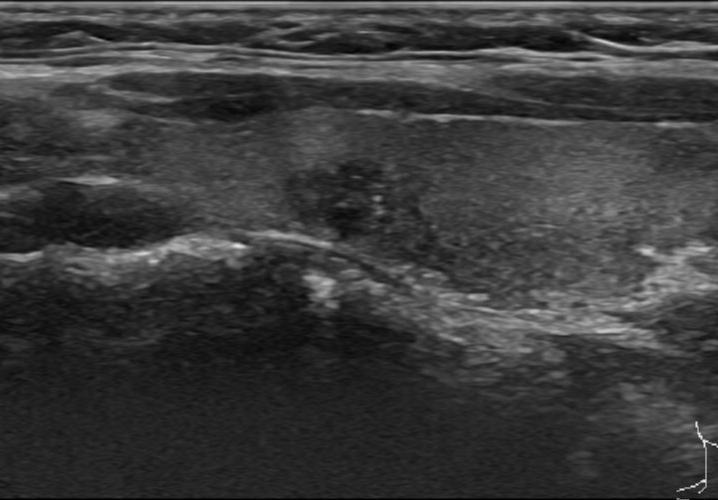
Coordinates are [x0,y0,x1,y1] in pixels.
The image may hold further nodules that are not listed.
Grey-scale thyroid ultrasound image.
Nodule: [277,149,449,264]
Biopsy result: malignant